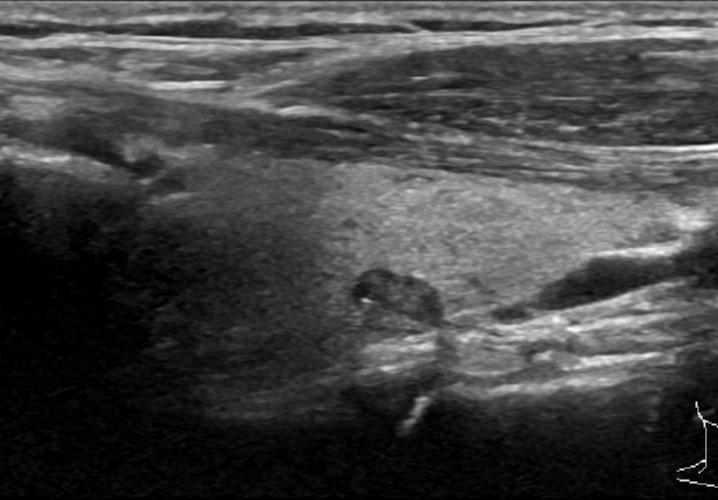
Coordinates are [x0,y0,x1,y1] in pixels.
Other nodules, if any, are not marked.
B-mode thyroid ultrasound.
Ultrasound: A nodule lies at [340,251,452,339]. Its width is about a sixth of the image's.
Biopsy: Malignant.